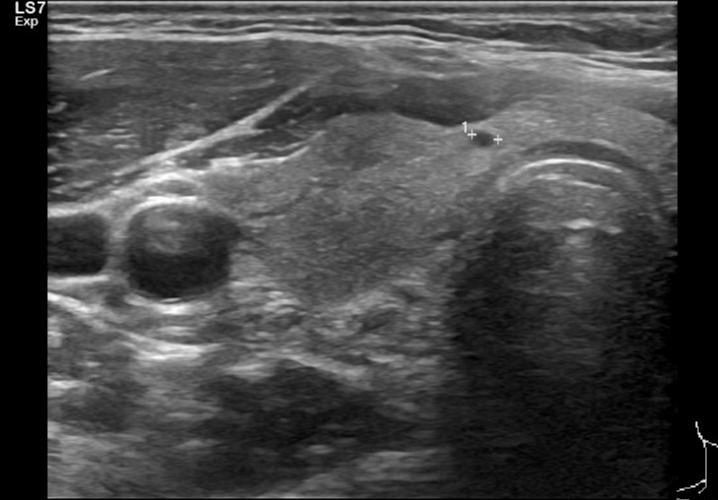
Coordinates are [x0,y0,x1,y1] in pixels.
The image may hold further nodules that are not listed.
B-mode ultrasound of the thyroid.
nodule box: [468,123,501,150]
biopsy: benign